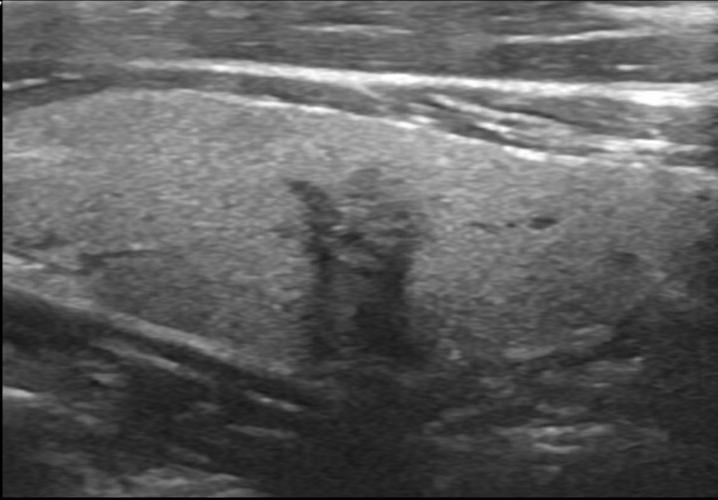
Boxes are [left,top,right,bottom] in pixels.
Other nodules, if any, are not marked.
B-mode thyroid ultrasound.
The nodule is at [291,159,426,284]. It was malignant on biopsy.